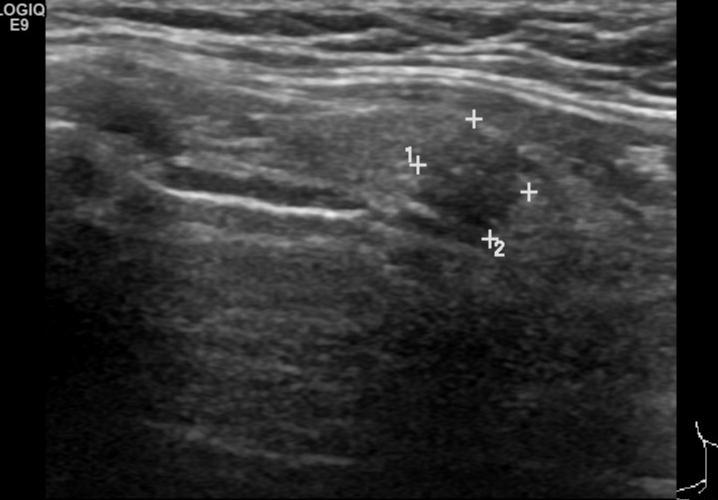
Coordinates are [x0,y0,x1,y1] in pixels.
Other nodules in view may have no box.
B-mode thyroid ultrasound.
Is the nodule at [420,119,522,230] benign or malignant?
Malignant.